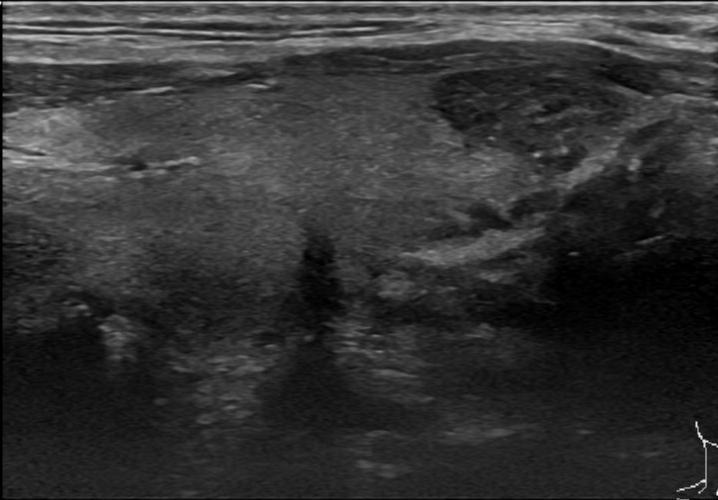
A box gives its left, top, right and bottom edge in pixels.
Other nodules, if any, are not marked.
Neck ultrasound showing the thyroid, grey scale.
nodule box: [424, 49, 639, 180]
biopsy: malignant